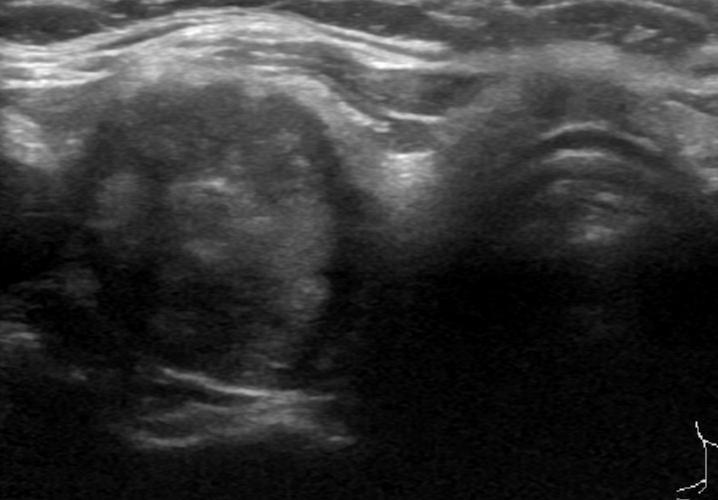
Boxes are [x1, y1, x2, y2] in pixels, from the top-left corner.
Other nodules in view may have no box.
This is a B-mode ultrasound image of the thyroid gland.
Location: [54, 64, 354, 403]
Pathology: malignant